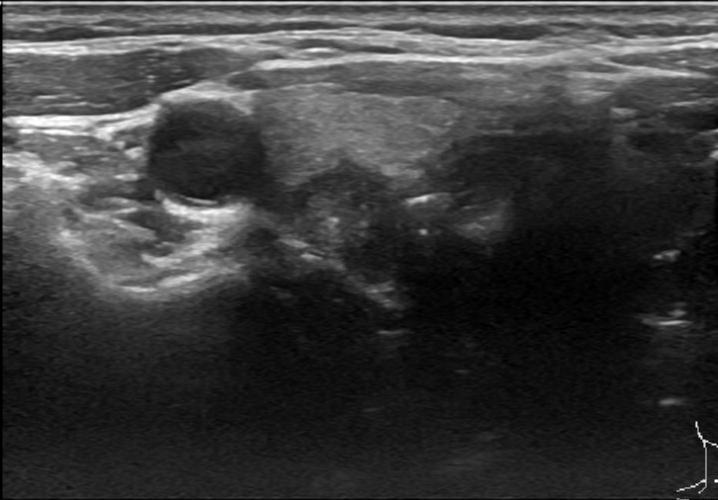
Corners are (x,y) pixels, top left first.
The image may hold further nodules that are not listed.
B-mode ultrasound of the thyroid.
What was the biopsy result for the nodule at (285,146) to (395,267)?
Biopsy showed a malignant nodule.